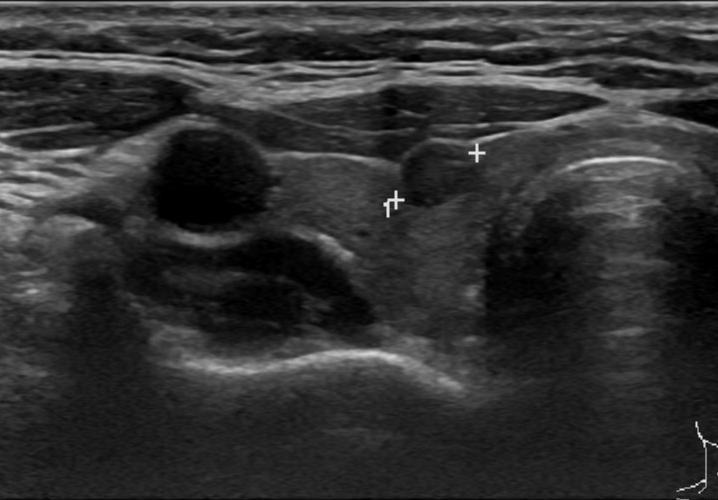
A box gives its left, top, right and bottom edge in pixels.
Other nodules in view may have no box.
Grey-scale thyroid ultrasound image.
{"nodules": [{"box": [392, 133, 474, 210]}], "biopsy": "benign"}